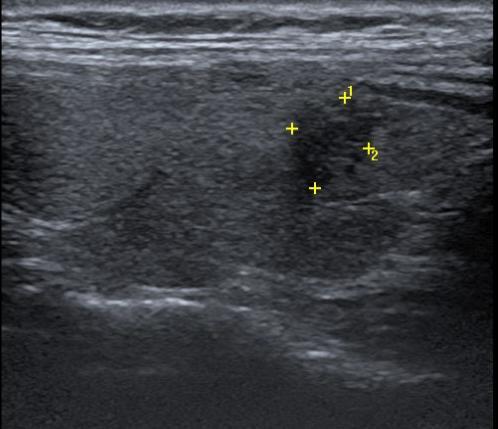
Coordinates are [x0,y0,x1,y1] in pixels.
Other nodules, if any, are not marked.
Still image from a thyroid ultrasound examination.
A malignant thyroid nodule, confirmed by biopsy, at [288,90,366,183].